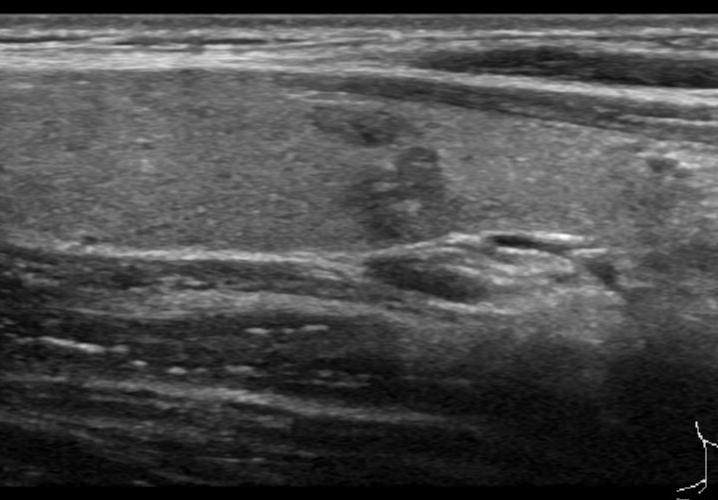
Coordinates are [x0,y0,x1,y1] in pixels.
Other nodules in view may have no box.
Ultrasound of the thyroid gland, two-dimensional grey-scale view.
{"nodules": [{"box": [340,138,457,253]}], "biopsy": "malignant"}